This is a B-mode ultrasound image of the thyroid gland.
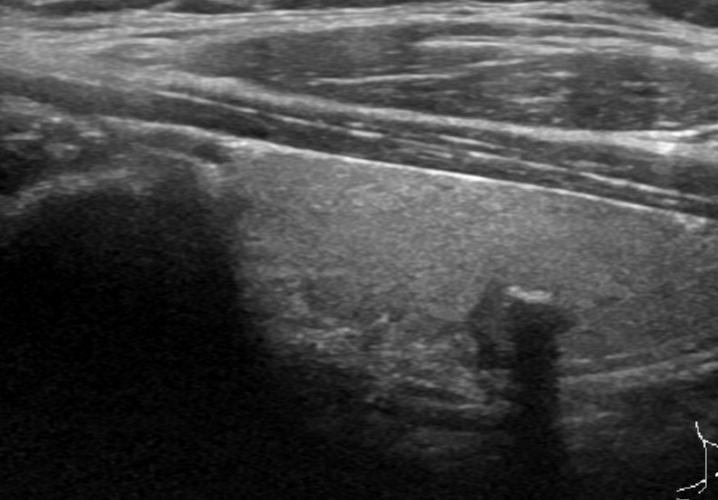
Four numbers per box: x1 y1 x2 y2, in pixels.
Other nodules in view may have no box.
A thyroid nodule occupies (457 267 578 363). Its width is about a sixth of the image's. Biopsy result: malignant.